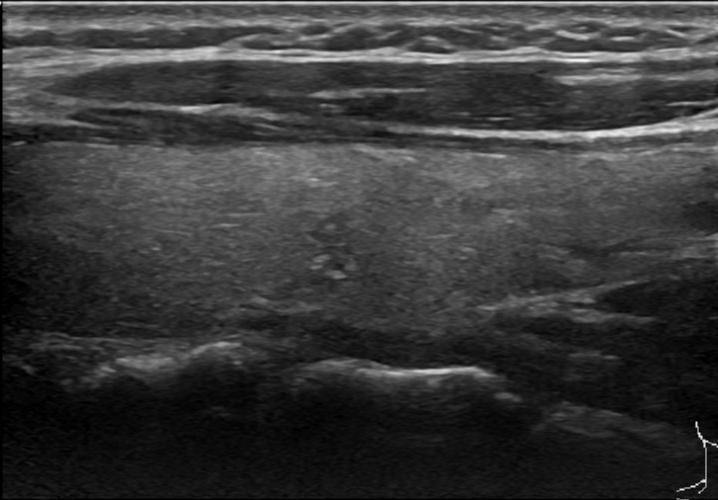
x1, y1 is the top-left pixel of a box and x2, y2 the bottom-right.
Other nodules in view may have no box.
Neck ultrasound showing the thyroid, grey scale.
Benign nodule (biopsy-confirmed): (x1=304 y1=203 x2=361 y2=280).